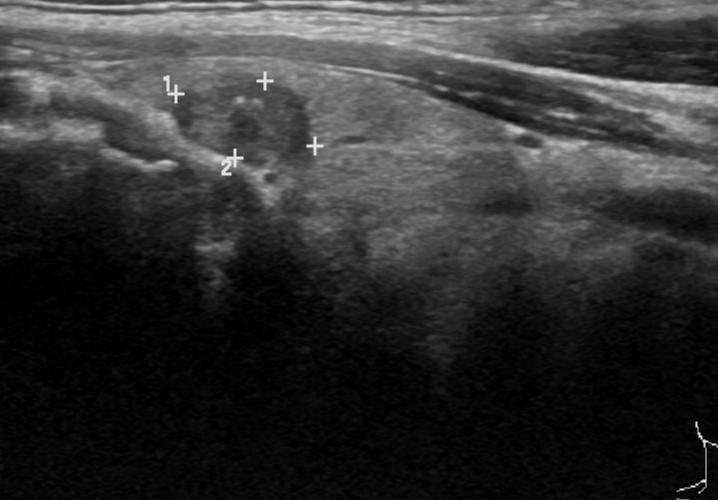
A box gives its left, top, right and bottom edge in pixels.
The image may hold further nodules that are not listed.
Grey-scale thyroid ultrasound image.
The nodule is at [175, 73, 315, 162]. It spans about a fifth of the image width. Malignant on biopsy.